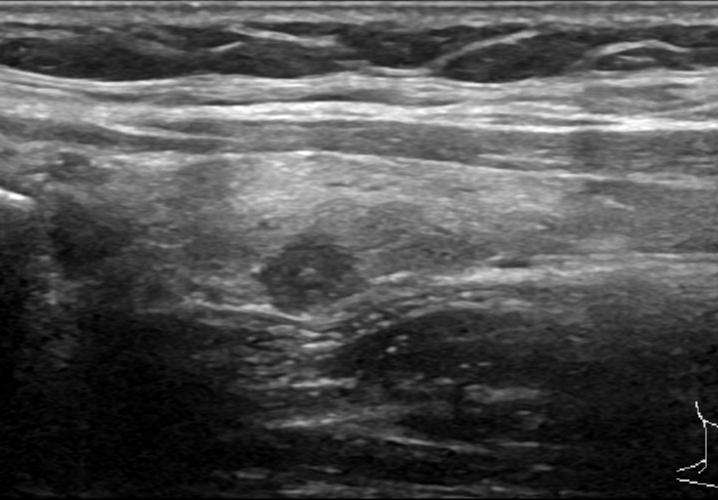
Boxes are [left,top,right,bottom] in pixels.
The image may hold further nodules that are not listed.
This is a B-mode ultrasound image of the thyroid gland.
There is a thyroid nodule at [254,230,369,320]. It was malignant on biopsy.